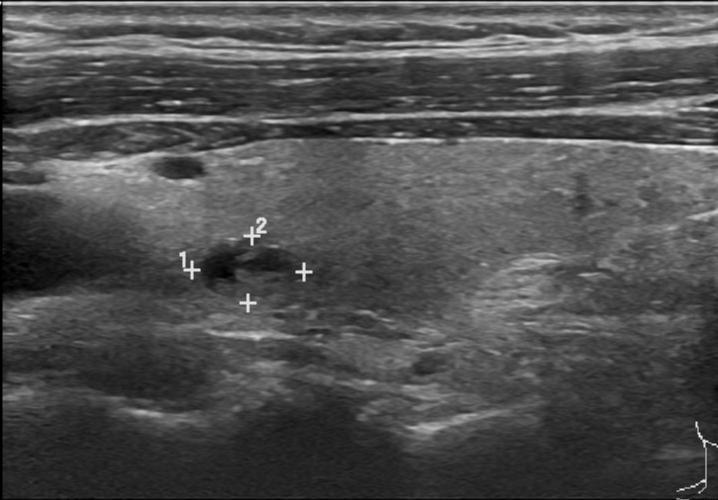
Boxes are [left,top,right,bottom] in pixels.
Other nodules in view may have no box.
Thyroid sonogram, B-mode.
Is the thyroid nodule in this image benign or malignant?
Benign.
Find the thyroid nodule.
[198,235,299,299]